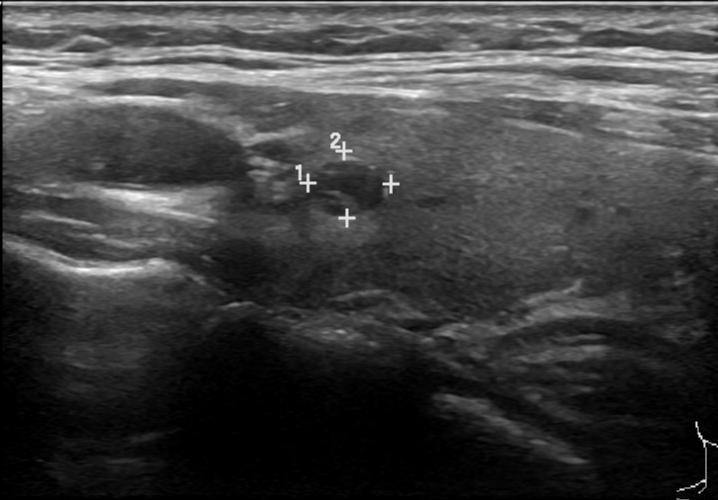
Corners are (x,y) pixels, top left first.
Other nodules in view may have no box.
Ultrasound of the thyroid gland, two-dimensional grey-scale view.
Nodule: (306,158) to (386,214)
Biopsy result: benign